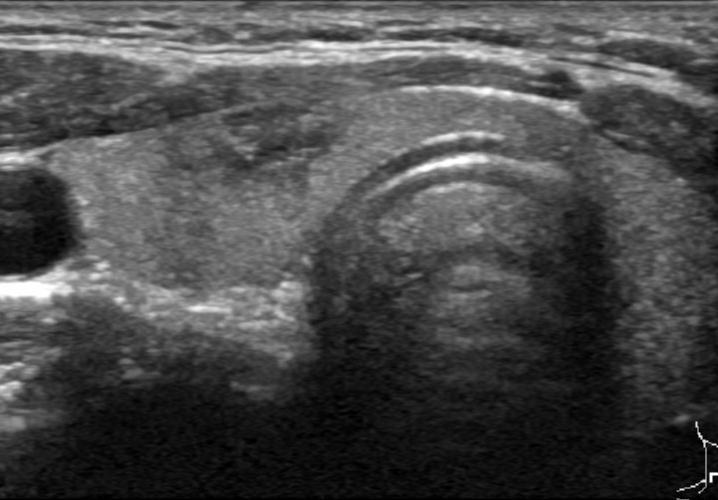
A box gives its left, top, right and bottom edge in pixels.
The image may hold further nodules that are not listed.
Ultrasound of the thyroid gland, two-dimensional grey-scale view.
A thyroid nodule occupies [193, 98, 362, 210]. Biopsy confirmed a malignant nodule.